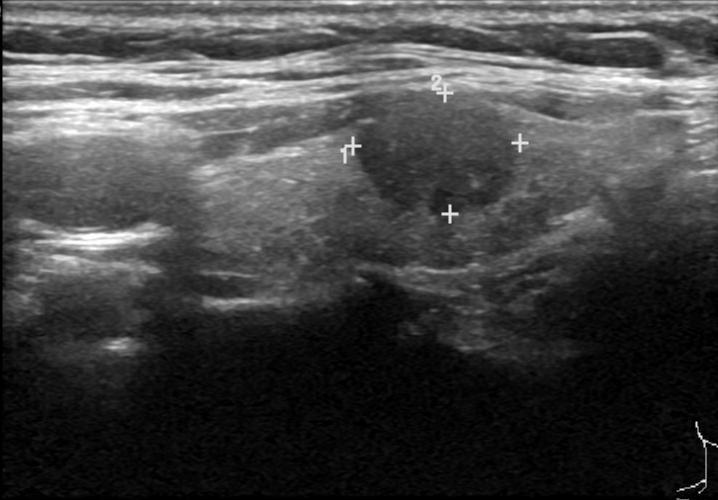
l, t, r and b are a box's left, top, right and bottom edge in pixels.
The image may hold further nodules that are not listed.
B-mode ultrasound of the thyroid.
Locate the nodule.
At (l=353, t=91, r=515, b=215).
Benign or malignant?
Malignant.